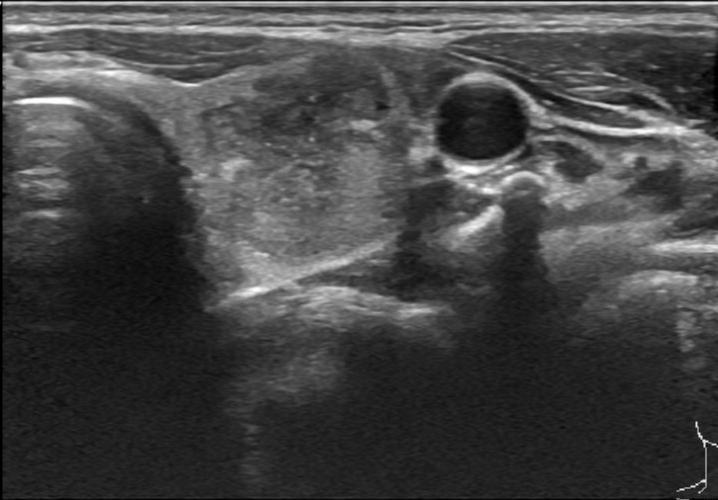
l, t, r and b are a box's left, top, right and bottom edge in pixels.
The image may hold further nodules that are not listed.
Still image from a thyroid ultrasound examination.
Pathology: malignant
Location: (l=189, t=43, r=425, b=260)